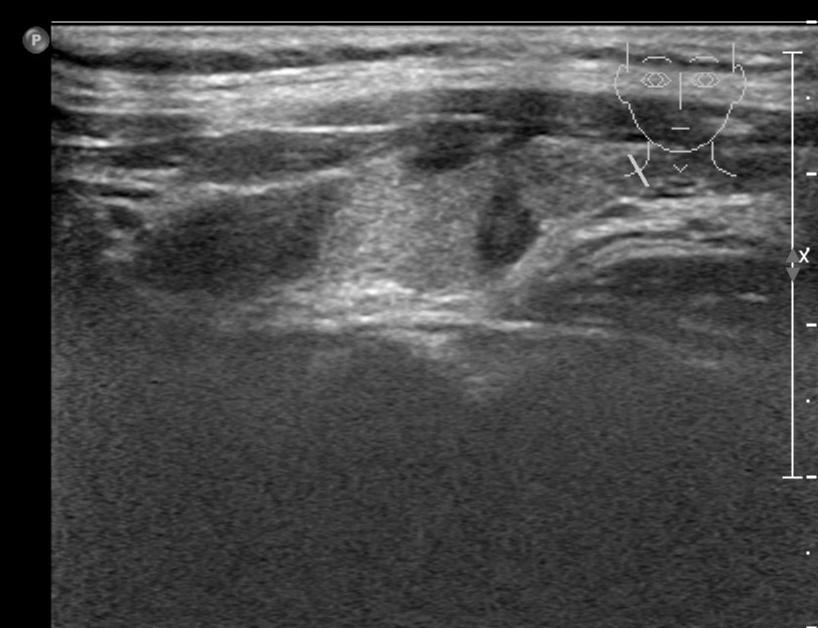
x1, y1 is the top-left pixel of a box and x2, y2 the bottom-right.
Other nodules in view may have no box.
Still image from a thyroid ultrasound examination.
Malignant nodule (biopsy-confirmed): (x1=463 y1=177 x2=547 y2=269).